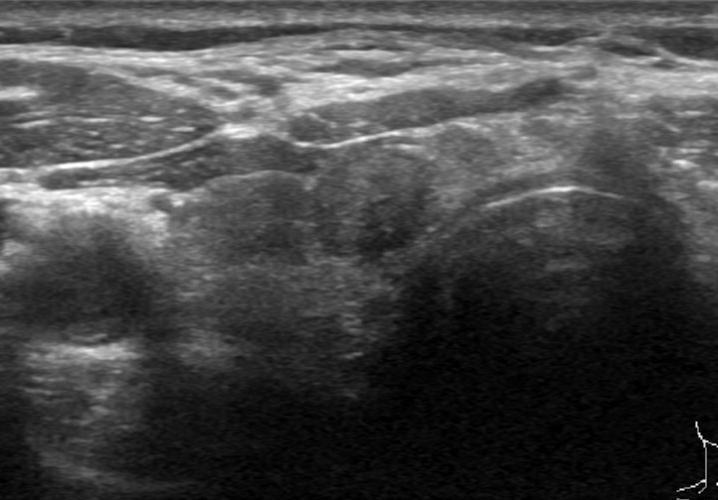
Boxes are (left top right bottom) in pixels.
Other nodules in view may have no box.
Ultrasound of the thyroid gland, two-dimensional grey-scale view.
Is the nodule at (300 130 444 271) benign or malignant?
Biopsy showed a malignant nodule.